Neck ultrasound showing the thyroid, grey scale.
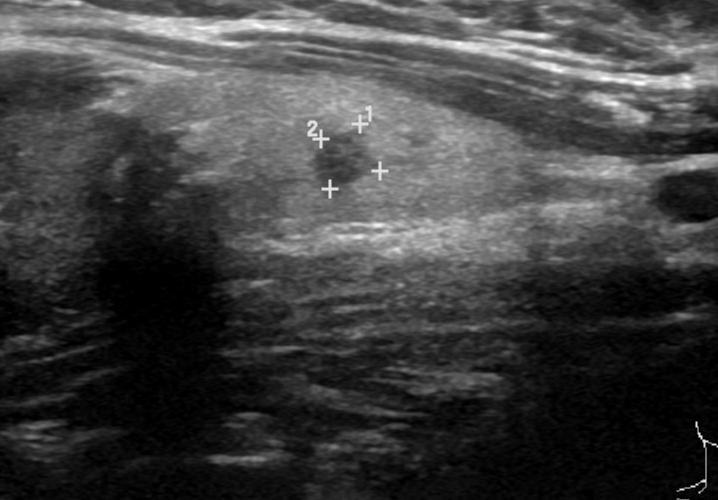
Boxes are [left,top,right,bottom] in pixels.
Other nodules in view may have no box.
FINDINGS
There is a thyroid nodule at [303,134,382,191]. It spans about a tenth of the image width.
BIOPSY
Malignant.